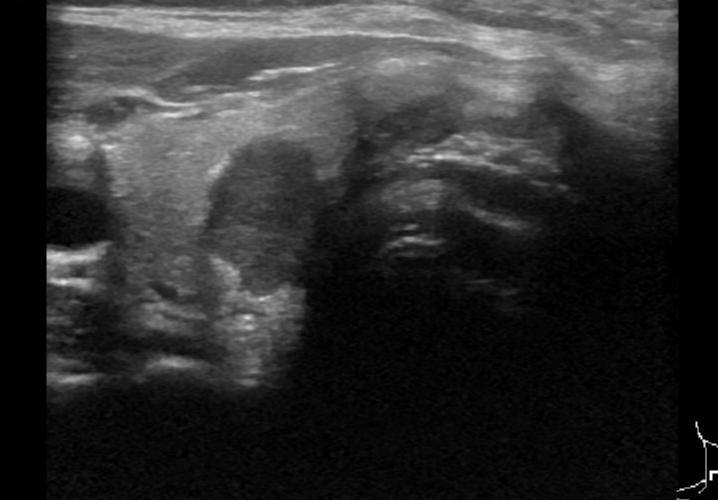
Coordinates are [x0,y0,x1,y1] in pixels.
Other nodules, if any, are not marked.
Grey-scale thyroid ultrasound image.
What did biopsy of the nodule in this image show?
It was malignant on biopsy.
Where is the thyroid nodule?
The nodule is at [197,131,327,308].